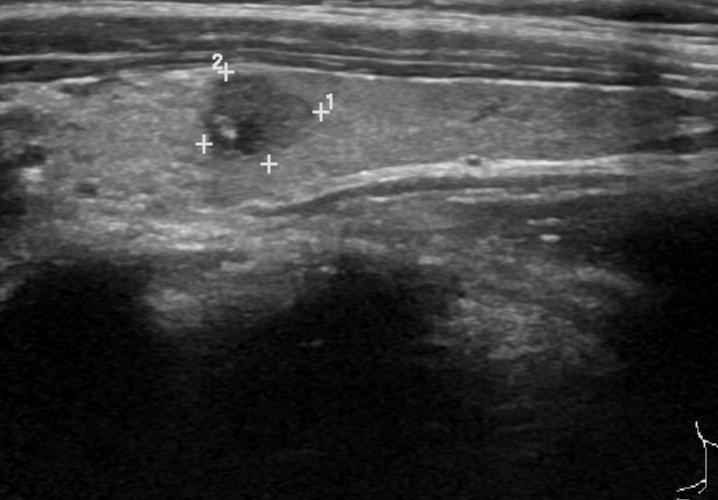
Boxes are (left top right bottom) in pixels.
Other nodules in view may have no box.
Neck ultrasound showing the thyroid, grey scale.
There is a thyroid nodule at (202 74 321 155). It was malignant on biopsy.